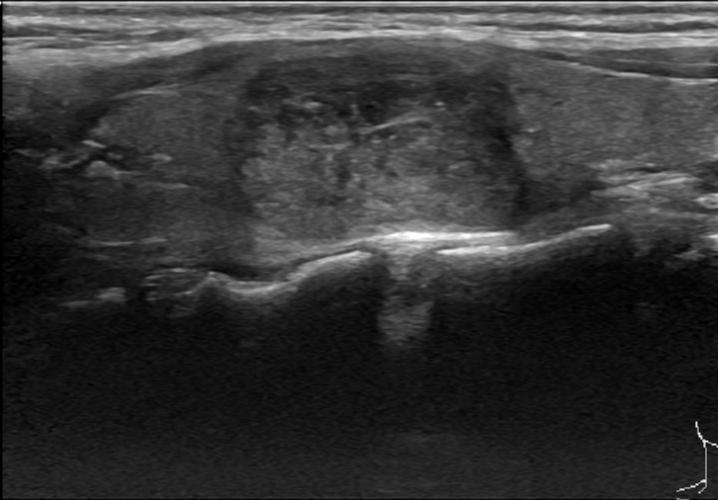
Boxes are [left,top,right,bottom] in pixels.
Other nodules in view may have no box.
B-mode thyroid ultrasound.
FINDINGS
A thyroid nodule occupies [224,55,530,247]. It spans about two fifths of the image width.
BIOPSY
Malignant.